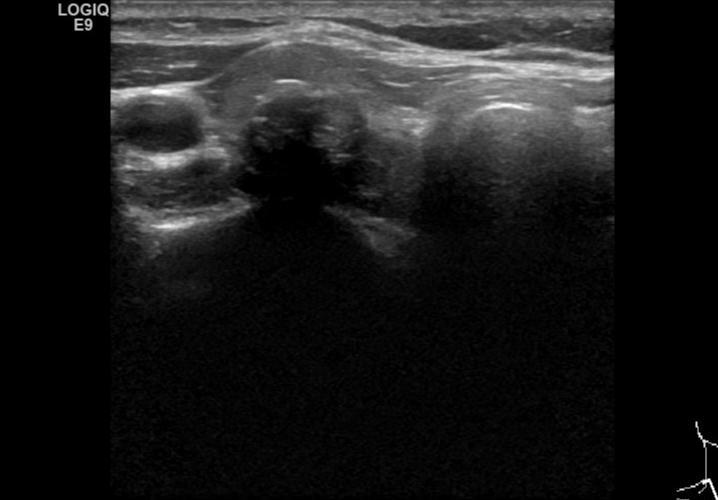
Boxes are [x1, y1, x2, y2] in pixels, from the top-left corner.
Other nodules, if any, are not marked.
This is a B-mode ultrasound image of the thyroid gland.
The nodule is at [229, 69, 400, 212]. The biopsy-confirmed diagnosis is malignant.